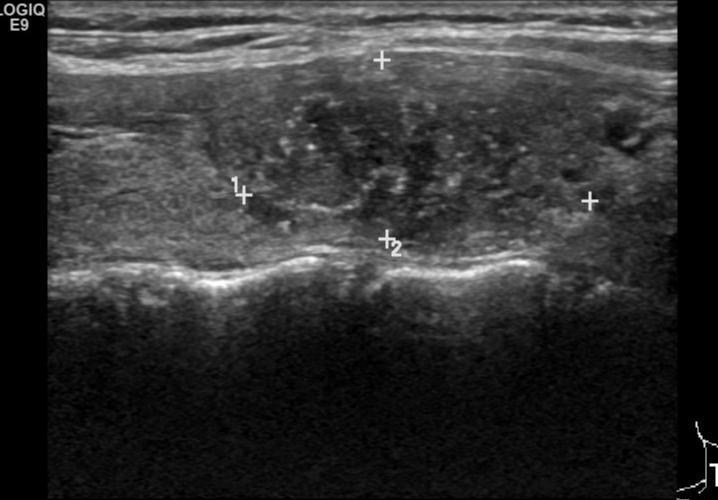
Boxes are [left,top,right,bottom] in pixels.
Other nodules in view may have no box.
Still image from a thyroid ultrasound examination.
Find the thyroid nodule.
At [244,74,585,247].
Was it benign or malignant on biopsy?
Malignant.